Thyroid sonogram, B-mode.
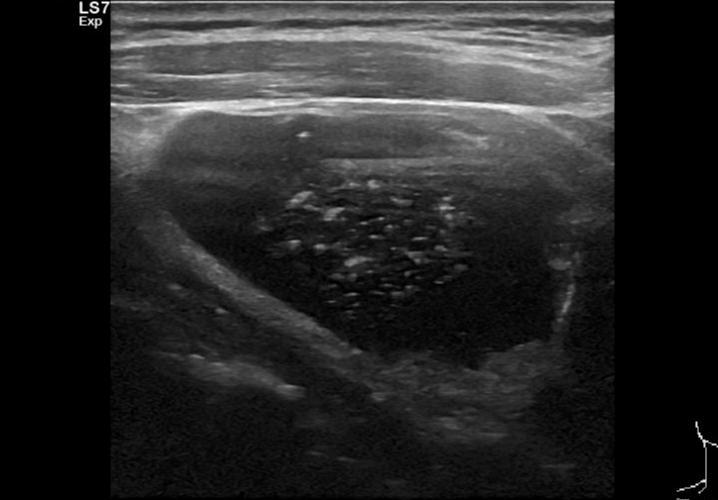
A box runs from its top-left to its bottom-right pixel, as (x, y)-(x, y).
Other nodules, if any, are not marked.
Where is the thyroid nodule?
At (158, 103)-(580, 372).
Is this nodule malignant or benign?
Benign.